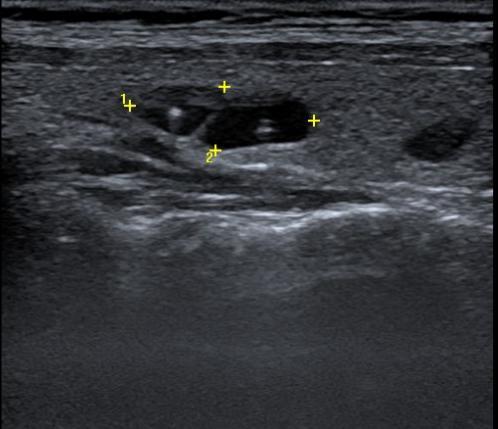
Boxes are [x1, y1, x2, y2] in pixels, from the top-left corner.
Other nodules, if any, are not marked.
B-mode ultrasound of the thyroid.
Finding: Thyroid nodule at [134, 78, 309, 149].
Outcome: Benign nodule.